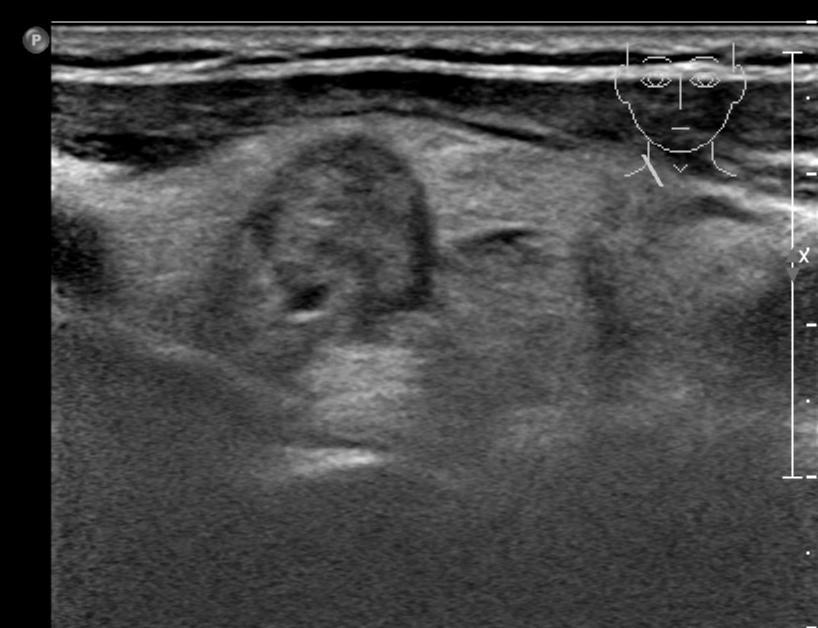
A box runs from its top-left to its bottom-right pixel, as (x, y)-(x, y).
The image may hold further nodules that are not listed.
Neck ultrasound showing the thyroid, grey scale.
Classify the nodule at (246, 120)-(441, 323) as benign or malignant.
Malignant.